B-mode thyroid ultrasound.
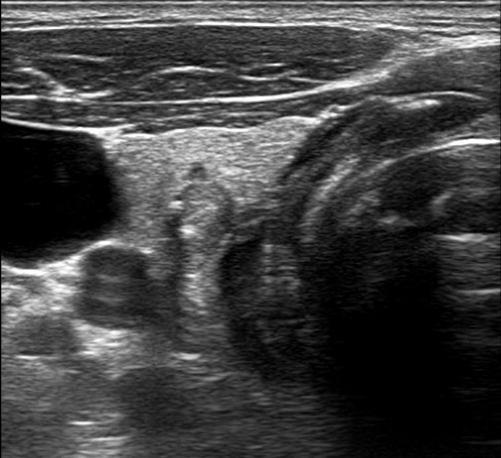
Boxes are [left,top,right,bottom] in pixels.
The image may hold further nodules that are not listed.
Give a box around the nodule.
[167,168,237,278]
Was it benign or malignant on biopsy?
Malignant on biopsy.